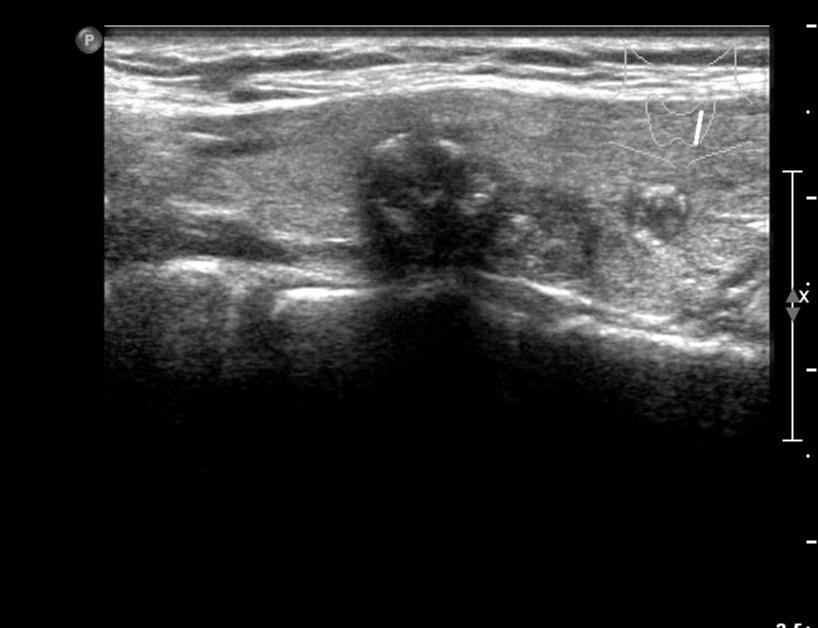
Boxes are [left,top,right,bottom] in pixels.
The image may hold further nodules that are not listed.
B-mode ultrasound of the thyroid.
Nodule: [348,117,605,292]
Biopsy result: malignant